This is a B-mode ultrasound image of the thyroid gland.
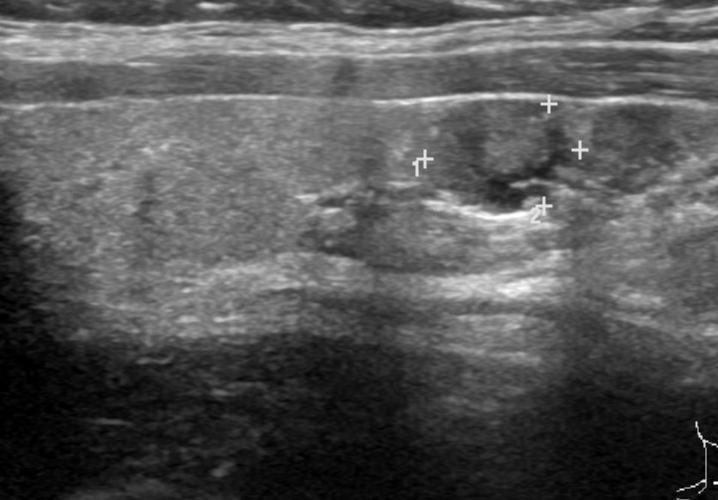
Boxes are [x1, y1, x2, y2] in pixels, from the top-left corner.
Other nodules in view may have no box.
Finding: Thyroid nodule at [422, 92, 563, 214].
Outcome: Benign.